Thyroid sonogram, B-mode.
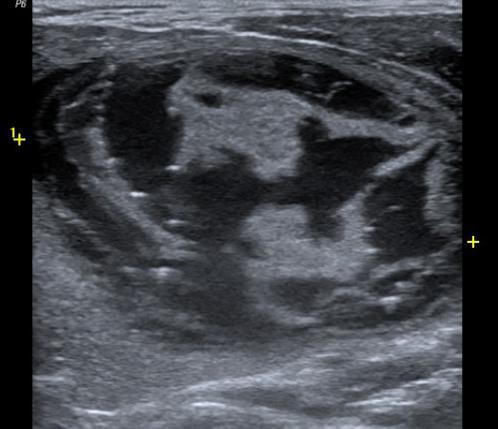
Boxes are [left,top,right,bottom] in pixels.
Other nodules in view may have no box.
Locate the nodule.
At [40,29,460,334].
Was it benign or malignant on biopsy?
It was malignant on biopsy.